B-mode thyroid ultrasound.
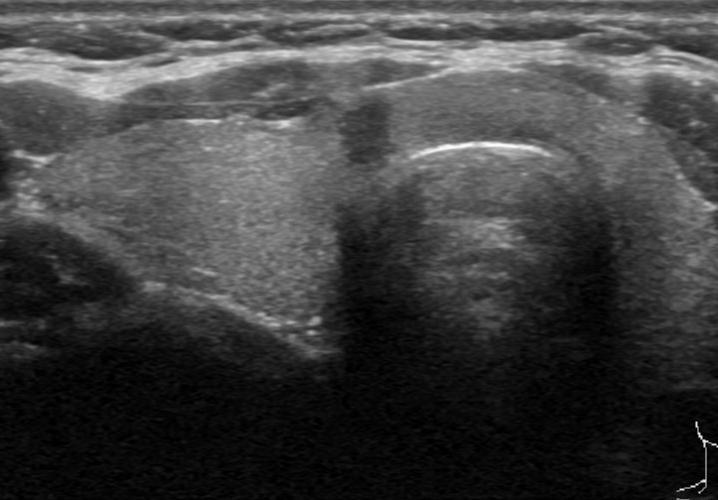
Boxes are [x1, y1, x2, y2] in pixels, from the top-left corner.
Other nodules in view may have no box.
{"nodules": [{"box": [325, 85, 412, 178]}], "biopsy": "malignant"}